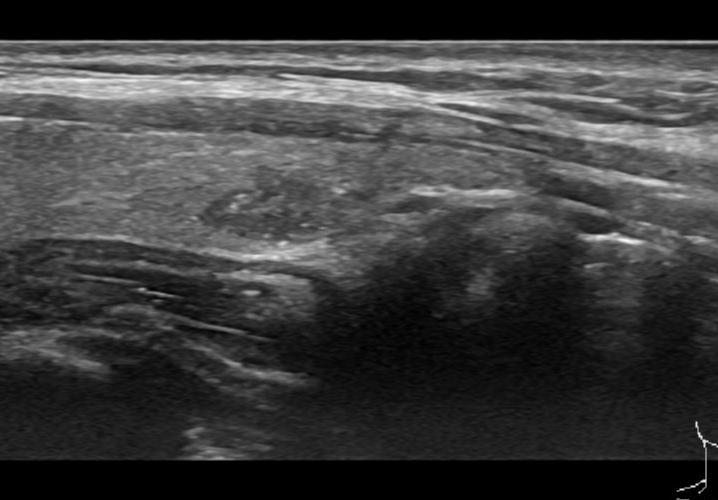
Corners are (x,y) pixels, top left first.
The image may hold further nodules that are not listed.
Neck ultrasound showing the thyroid, grey scale.
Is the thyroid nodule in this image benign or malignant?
It was malignant on biopsy.
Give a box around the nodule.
The nodule is at (191,155) to (328,244).